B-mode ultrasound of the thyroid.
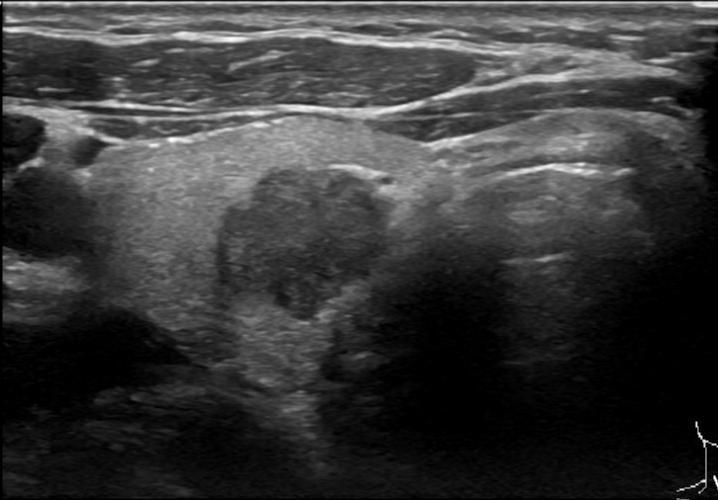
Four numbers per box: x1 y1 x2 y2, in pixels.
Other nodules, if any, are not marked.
Ultrasound: A thyroid nodule is seen at (209 151 400 331).
Biopsy: Malignant.